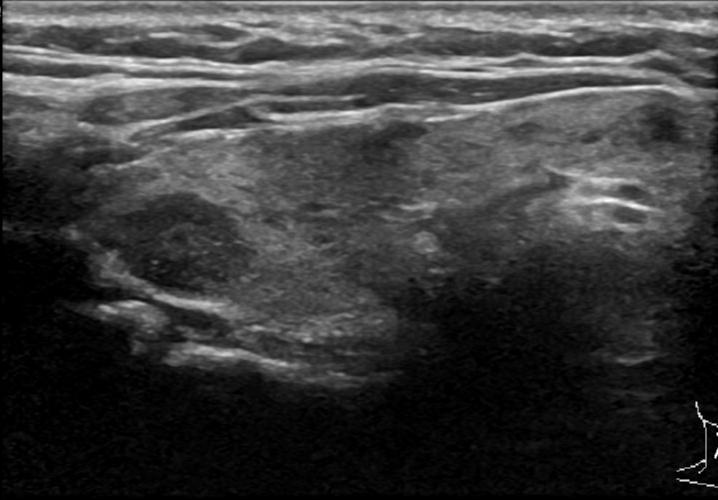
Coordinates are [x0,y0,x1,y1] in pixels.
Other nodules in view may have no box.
Grey-scale thyroid ultrasound image.
A thyroid nodule is seen at [100,182,263,316]. Biopsy result: malignant.